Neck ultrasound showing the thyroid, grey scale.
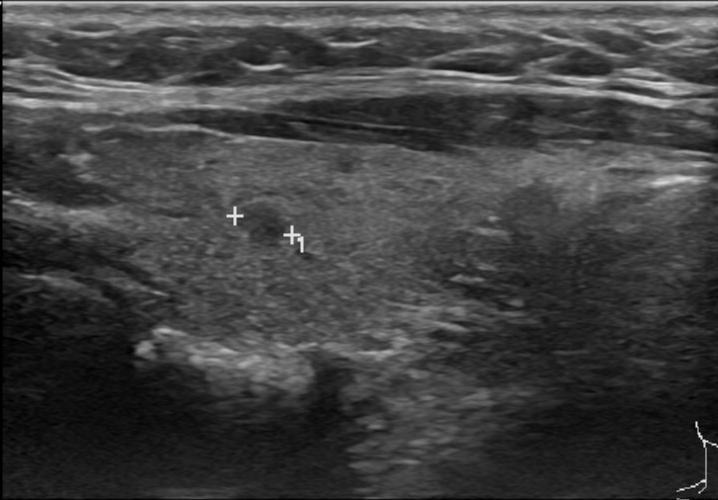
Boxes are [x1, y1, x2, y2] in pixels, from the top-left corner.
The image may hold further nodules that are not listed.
A nodule lies at [239, 192, 291, 262]. It spans less than a tenth of the image width. Biopsy confirmed a benign nodule.